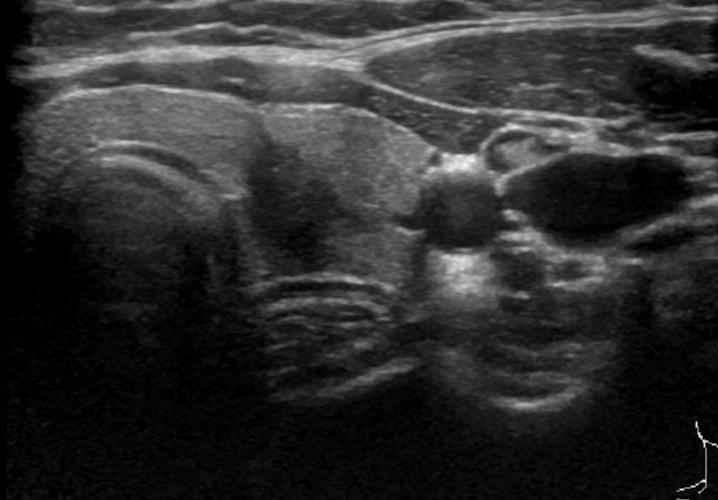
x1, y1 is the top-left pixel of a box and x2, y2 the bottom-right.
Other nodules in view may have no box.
Ultrasound of the thyroid gland, two-dimensional grey-scale view.
Ultrasound: A thyroid nodule is seen at (x1=233 y1=125 x2=346 y2=295).
Biopsy: Malignant.